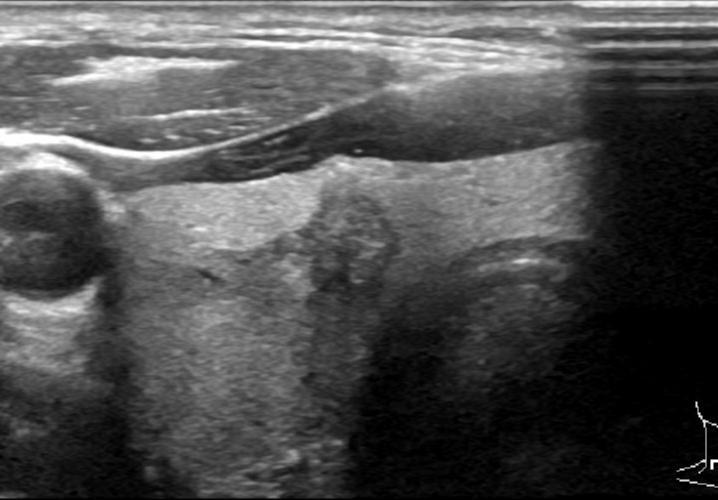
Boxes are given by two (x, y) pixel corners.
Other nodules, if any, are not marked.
B-mode ultrasound of the thyroid.
Findings: Thyroid nodule at (300, 168)-(406, 299). Its width is about a sixth of the image's.
Pathology: Malignant.